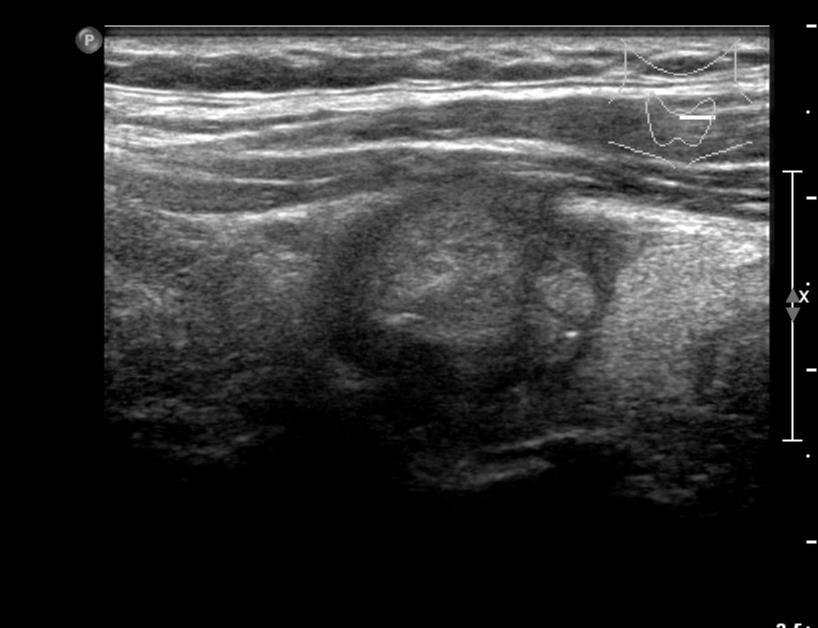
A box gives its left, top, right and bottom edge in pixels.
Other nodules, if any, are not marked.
Grey-scale thyroid ultrasound image.
A thyroid nodule is seen at [313, 176, 615, 394]. Biopsy showed it to be malignant.